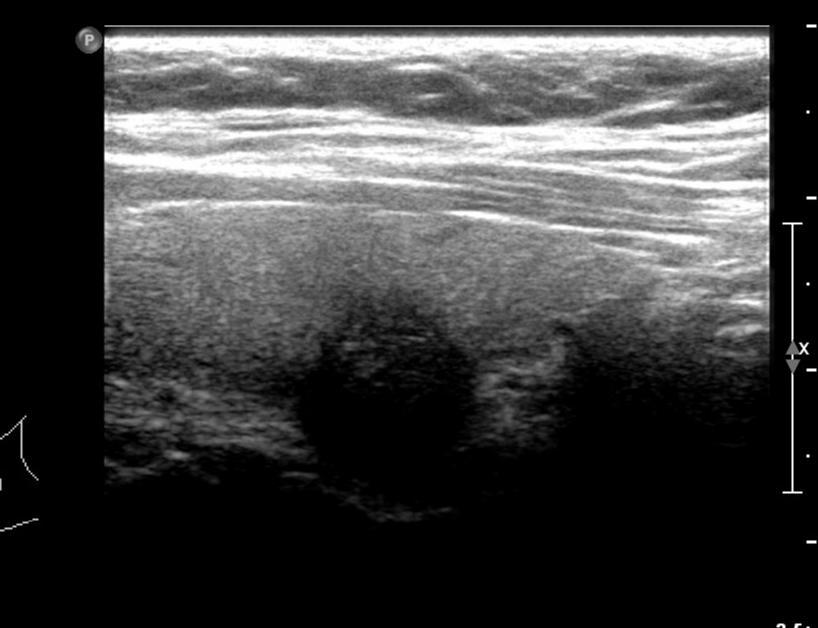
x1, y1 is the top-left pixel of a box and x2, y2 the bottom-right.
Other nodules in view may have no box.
Still image from a thyroid ultrasound examination.
Malignant nodule (biopsy-confirmed): (x1=270 y1=281 x2=490 y2=488). It spans about a quarter of the image width.